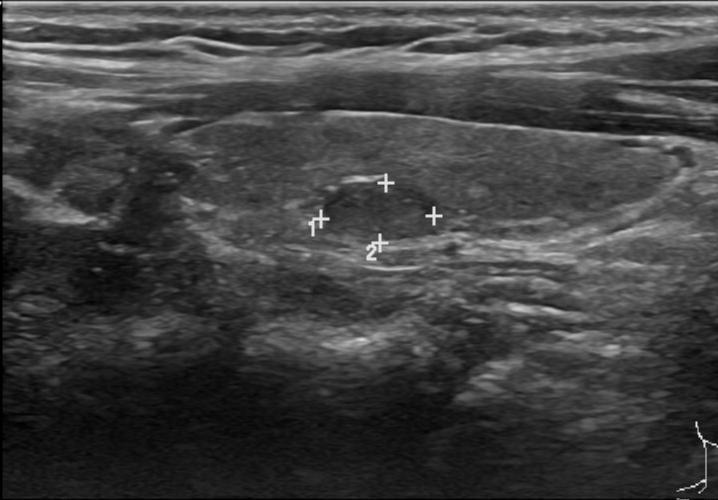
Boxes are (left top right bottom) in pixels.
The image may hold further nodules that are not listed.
Still image from a thyroid ultrasound examination.
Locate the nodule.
(317 179 433 245)
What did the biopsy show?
Benign on biopsy.